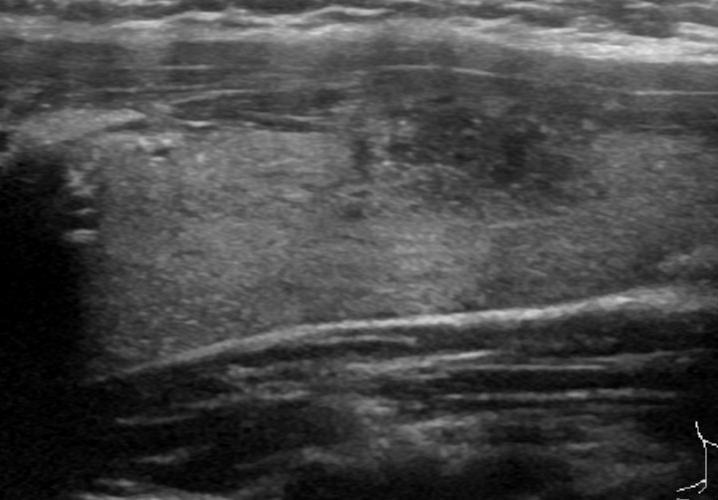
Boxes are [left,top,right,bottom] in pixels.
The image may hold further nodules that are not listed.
This is a B-mode ultrasound image of the thyroid gland.
{"nodules": [{"box": [337,81,583,224]}], "biopsy": "malignant"}